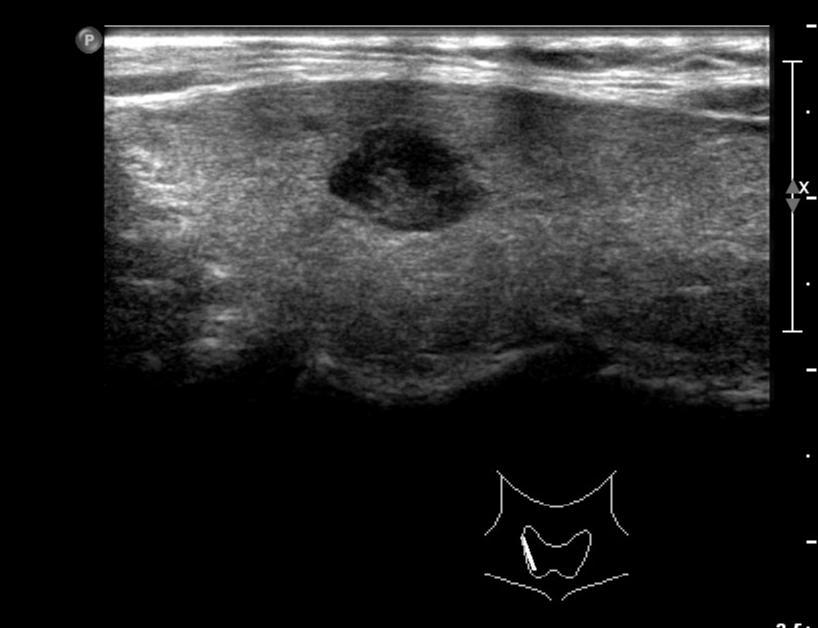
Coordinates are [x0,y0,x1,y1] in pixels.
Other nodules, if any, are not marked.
B-mode ultrasound of the thyroid.
There is a thyroid nodule at [323,123,510,238]. The biopsy-confirmed diagnosis is malignant.